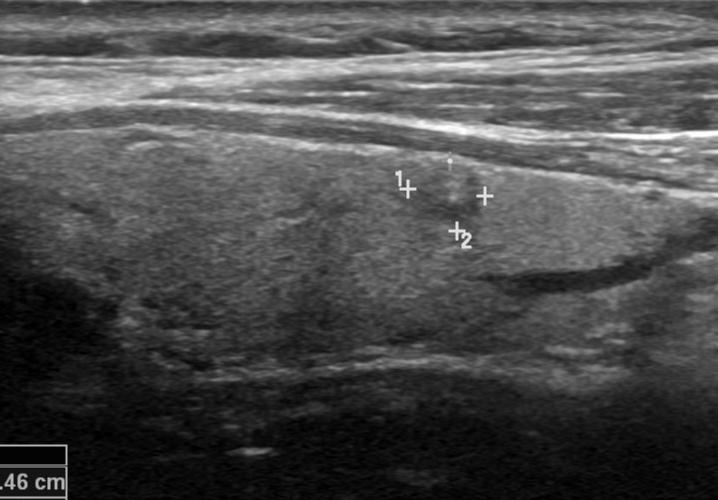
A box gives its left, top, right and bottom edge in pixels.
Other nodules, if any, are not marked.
Neck ultrasound showing the thyroid, grey scale.
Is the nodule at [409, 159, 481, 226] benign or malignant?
Malignant on biopsy.